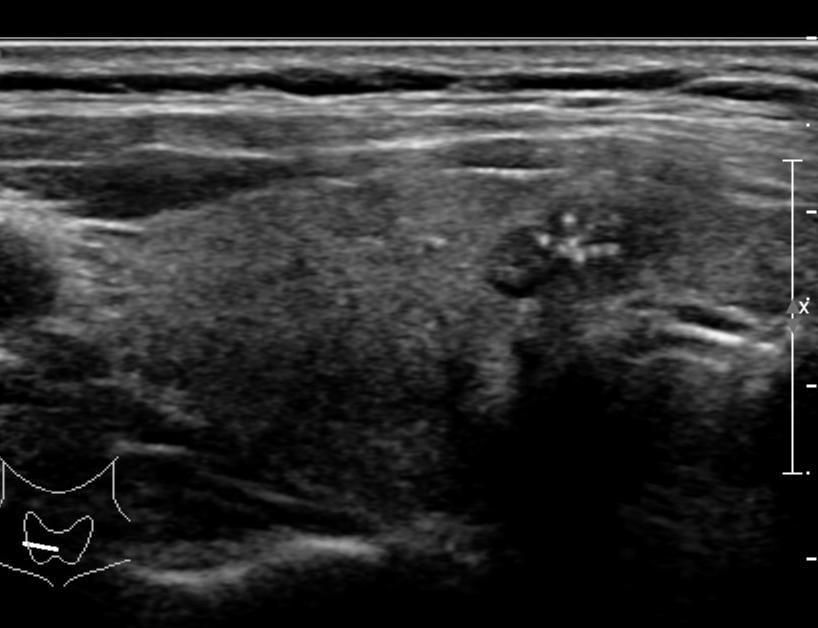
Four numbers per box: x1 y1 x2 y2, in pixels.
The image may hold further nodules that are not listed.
Still image from a thyroid ultrasound examination.
biopsy: malignant
nodule box: (483 189 658 311)